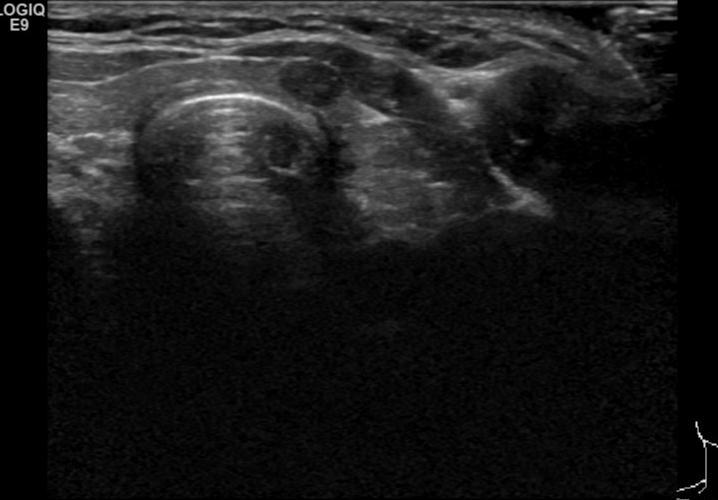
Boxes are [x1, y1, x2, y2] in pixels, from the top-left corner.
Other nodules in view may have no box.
B-mode ultrasound of the thyroid.
There is a thyroid nodule at [270, 48, 354, 113]. It spans about an eighth of the image width. Biopsy result: malignant.